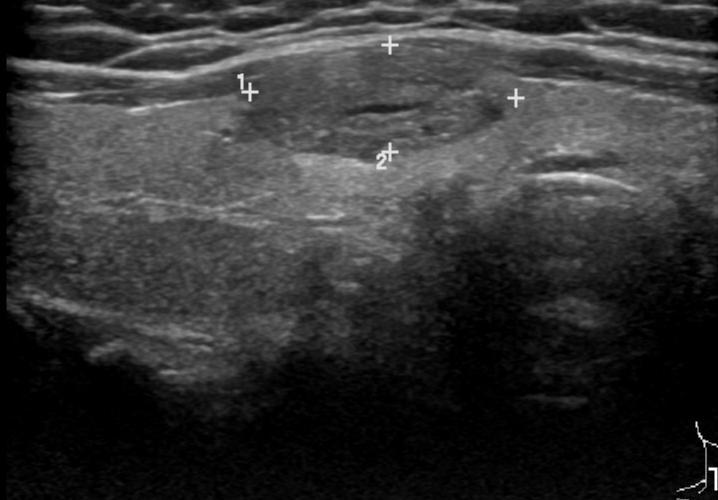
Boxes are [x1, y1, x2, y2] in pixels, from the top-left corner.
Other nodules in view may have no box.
B-mode thyroid ultrasound.
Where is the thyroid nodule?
At [256, 47, 510, 156].
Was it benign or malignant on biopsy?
Biopsy showed a benign nodule.